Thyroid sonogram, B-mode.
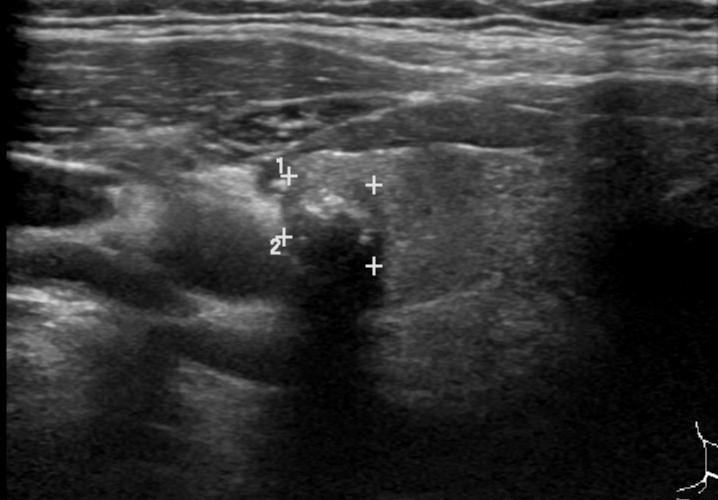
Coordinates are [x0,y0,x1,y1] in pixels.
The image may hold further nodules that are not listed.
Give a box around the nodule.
At [280,170,376,252].
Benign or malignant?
Malignant.